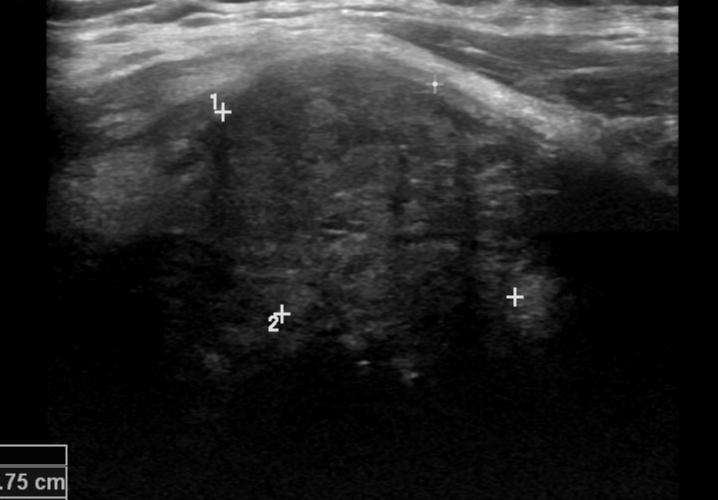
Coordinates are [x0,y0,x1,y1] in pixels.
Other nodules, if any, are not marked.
This is a B-mode ultrasound image of the thyroid gland.
A thyroid nodule occupies [229,83,509,331]. The biopsy-confirmed diagnosis is malignant.